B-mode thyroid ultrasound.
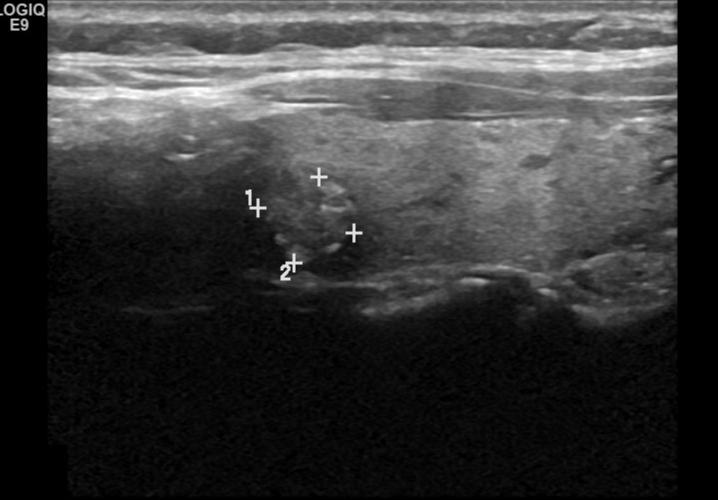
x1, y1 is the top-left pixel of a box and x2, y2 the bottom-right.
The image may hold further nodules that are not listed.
The nodule is at (x1=267 y1=177 x2=351 y2=258). Biopsy confirmed a benign nodule.